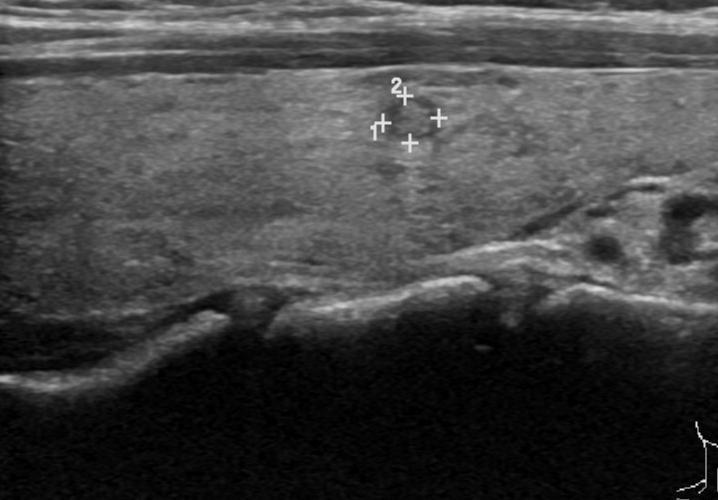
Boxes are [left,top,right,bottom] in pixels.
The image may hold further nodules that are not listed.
Ultrasound of the thyroid gland, two-dimensional grey-scale view.
Benign nodule (biopsy-confirmed): [385,98,440,138].